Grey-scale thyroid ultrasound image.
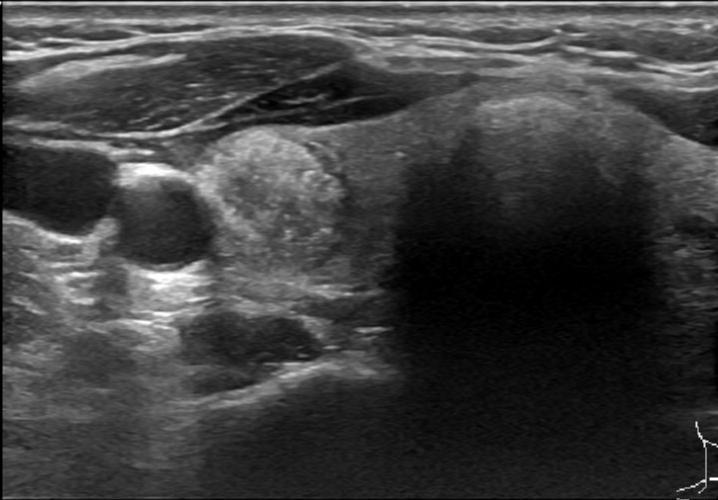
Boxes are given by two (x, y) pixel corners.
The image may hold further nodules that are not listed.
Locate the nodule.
(191, 119)-(369, 283)
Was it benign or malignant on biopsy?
Biopsy showed a malignant nodule.